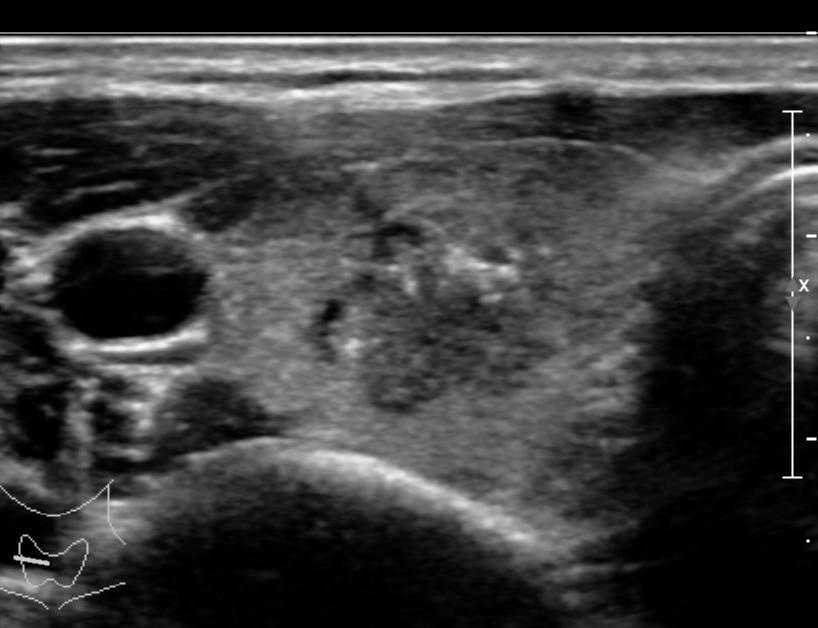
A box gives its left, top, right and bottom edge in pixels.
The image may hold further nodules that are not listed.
Thyroid sonogram, B-mode.
Thyroid nodule at [304, 208, 583, 413]. Malignant on biopsy.